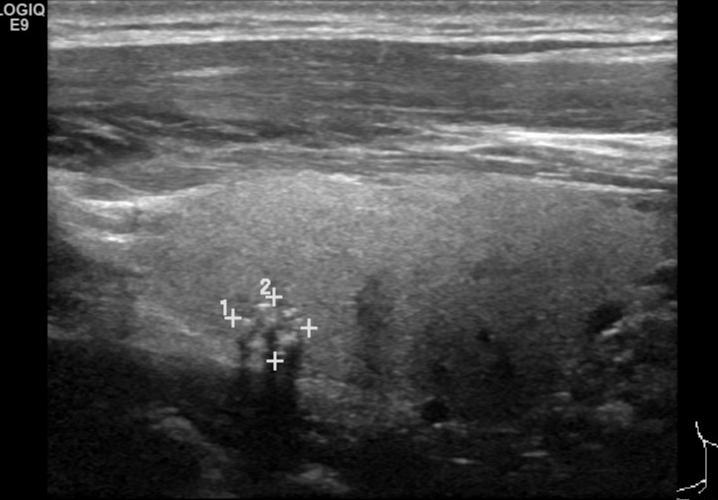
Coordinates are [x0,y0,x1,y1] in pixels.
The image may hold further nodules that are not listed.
Neck ultrasound showing the thyroid, grey scale.
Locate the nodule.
At [236,298,309,357].
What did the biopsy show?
Biopsy showed a malignant nodule.